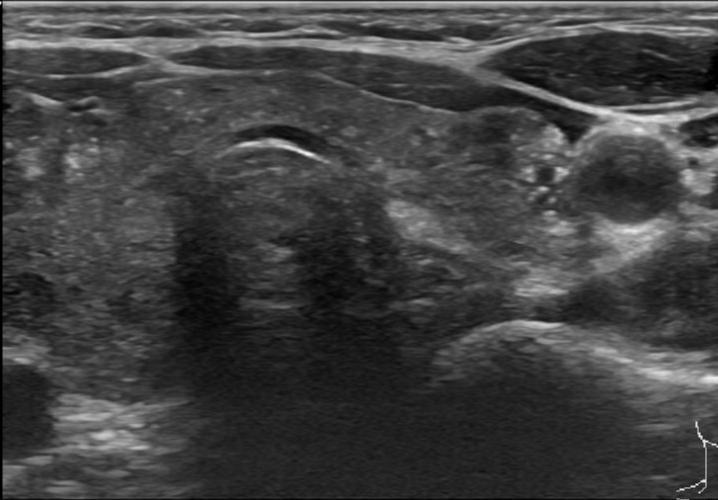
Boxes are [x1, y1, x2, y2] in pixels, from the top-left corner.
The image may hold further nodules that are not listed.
B-mode thyroid ultrasound.
Biopsy-proven malignant nodule at [432, 106, 554, 183].